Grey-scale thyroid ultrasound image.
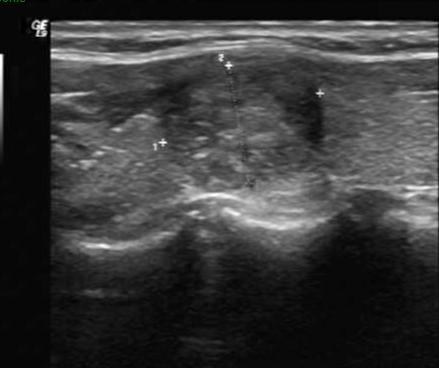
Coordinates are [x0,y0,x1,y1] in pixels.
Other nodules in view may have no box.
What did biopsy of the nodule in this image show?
Malignant.
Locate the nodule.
At [161,65,328,189].